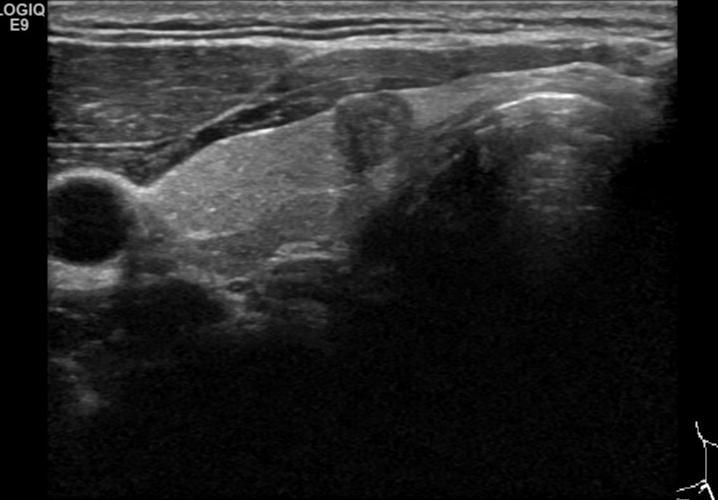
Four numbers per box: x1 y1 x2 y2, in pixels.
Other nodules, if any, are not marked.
Thyroid sonogram, B-mode.
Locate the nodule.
(323 90 420 170)
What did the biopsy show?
Malignant.